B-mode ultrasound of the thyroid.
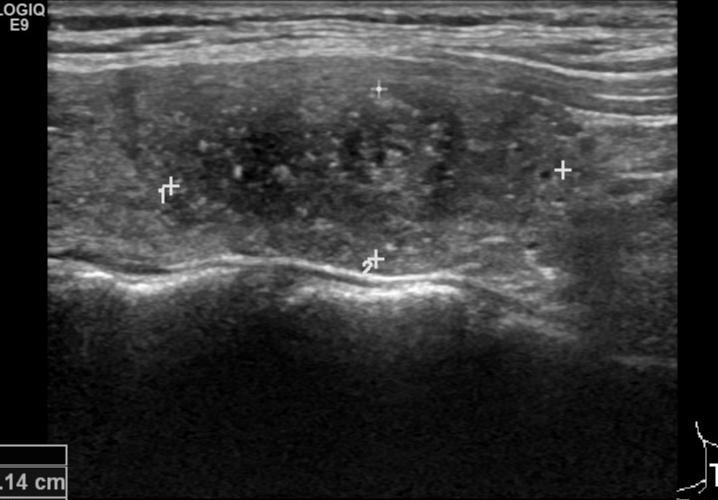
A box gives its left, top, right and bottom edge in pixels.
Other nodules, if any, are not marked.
{"nodules": [{"box": [168, 95, 557, 248]}], "biopsy": "malignant"}